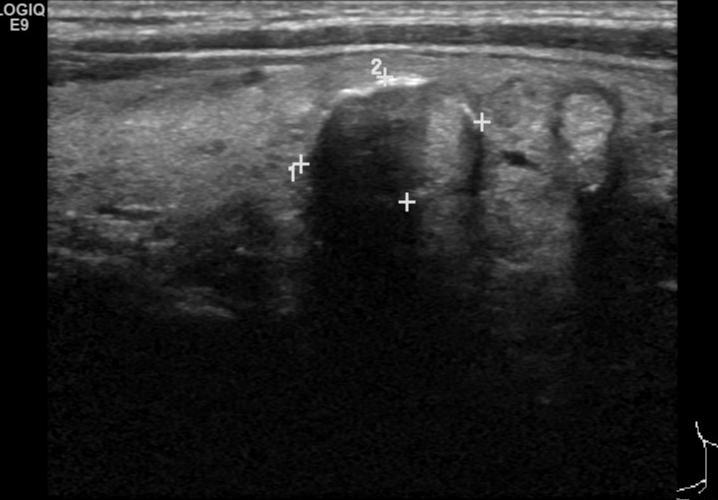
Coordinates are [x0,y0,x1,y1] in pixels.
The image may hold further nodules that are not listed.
Grey-scale thyroid ultrasound image.
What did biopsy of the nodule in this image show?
It was benign on biopsy.
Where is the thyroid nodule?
At [313,74,474,202].